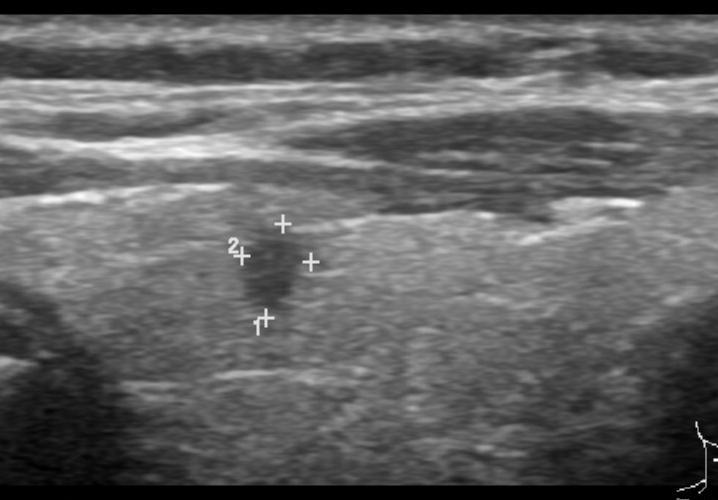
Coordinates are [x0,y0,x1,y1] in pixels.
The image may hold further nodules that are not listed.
B-mode thyroid ultrasound.
A thyroid nodule occupies [239,224,305,307]. Biopsy showed it to be malignant.